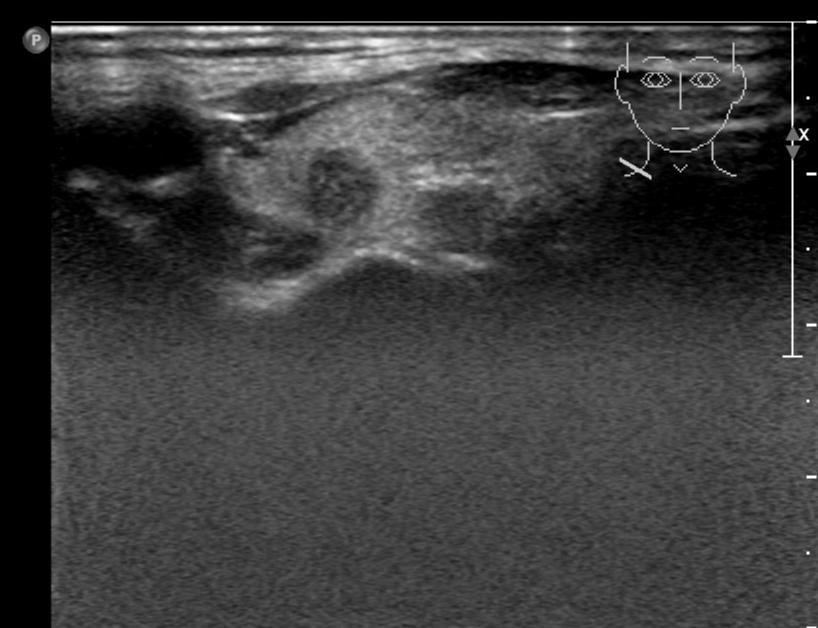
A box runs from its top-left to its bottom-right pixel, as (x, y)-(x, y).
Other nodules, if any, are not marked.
Still image from a thyroid ultrasound examination.
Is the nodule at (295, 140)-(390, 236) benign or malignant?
It was malignant on biopsy.